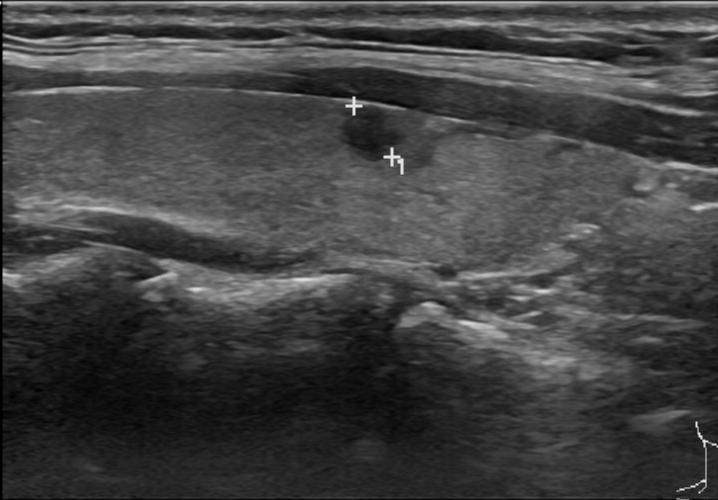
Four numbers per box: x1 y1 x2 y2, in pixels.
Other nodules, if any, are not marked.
Ultrasound of the thyroid gland, two-dimensional grey-scale view.
Location: (336 105 404 158)
Pathology: malignant